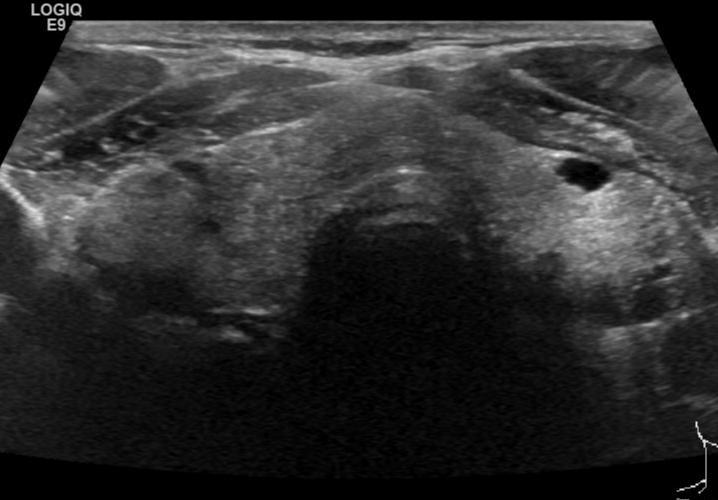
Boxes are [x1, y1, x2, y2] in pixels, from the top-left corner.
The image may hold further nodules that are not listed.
This is a B-mode ultrasound image of the thyroid gland.
{"nodules": [{"box": [549, 146, 616, 194]}], "biopsy": "benign"}